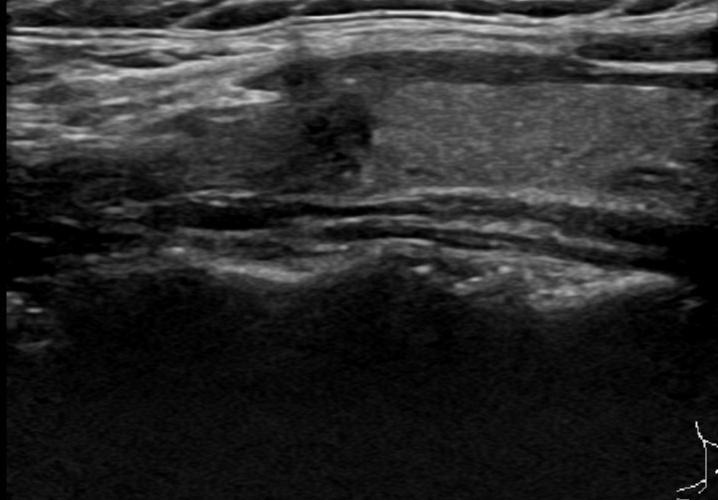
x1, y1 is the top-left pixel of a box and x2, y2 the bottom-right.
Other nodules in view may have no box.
B-mode ultrasound of the thyroid.
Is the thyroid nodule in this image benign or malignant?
It was malignant on biopsy.
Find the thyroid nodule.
(x1=301 y1=87 x2=388 y2=167)